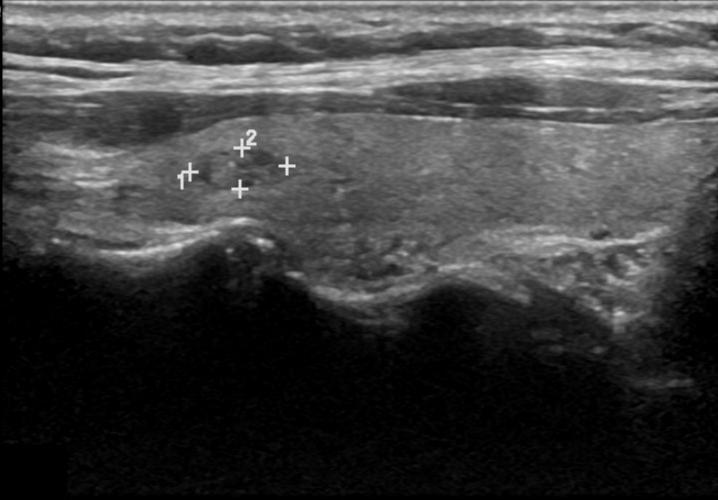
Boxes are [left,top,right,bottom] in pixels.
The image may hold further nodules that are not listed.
Neck ultrasound showing the thyroid, grey scale.
Thyroid nodule at [197,146,279,186]. Benign on biopsy.